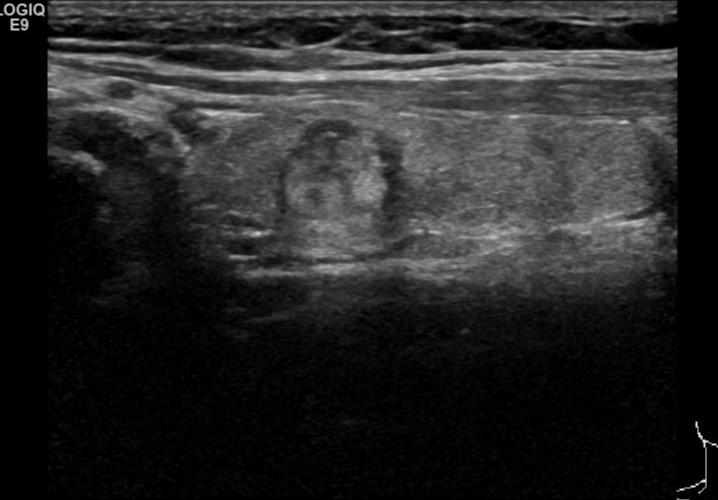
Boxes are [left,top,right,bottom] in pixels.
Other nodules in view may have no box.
Thyroid sonogram, B-mode.
The nodule is at [272,110,408,228]. Biopsy confirmed a malignant nodule.